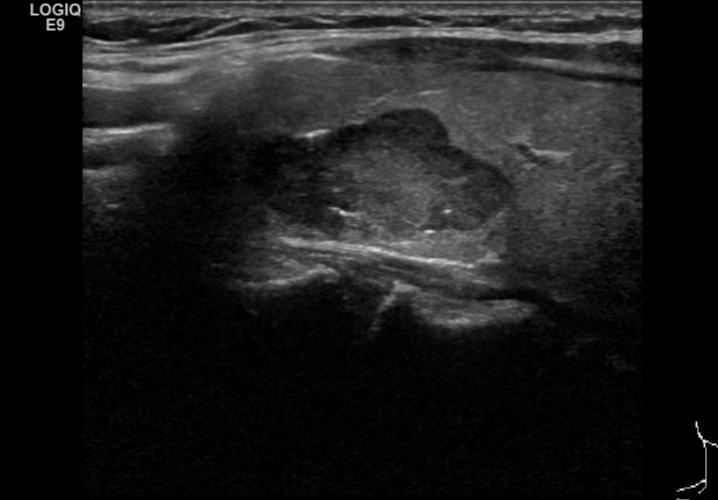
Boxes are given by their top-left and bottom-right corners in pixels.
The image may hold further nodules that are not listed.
Grey-scale thyroid ultrasound image.
Findings: There is a thyroid nodule at (244,100) to (525,255).
Pathology: Malignant nodule.